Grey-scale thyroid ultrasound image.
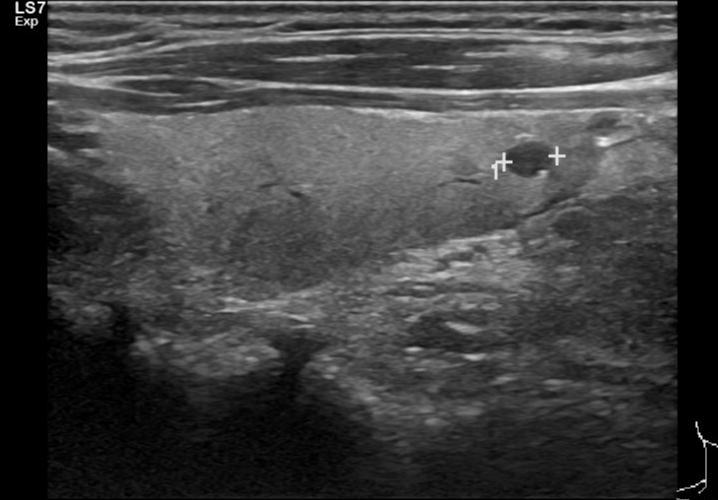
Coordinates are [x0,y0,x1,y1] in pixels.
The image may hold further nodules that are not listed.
{"nodules": [{"box": [503,134,550,186]}], "biopsy": "benign"}